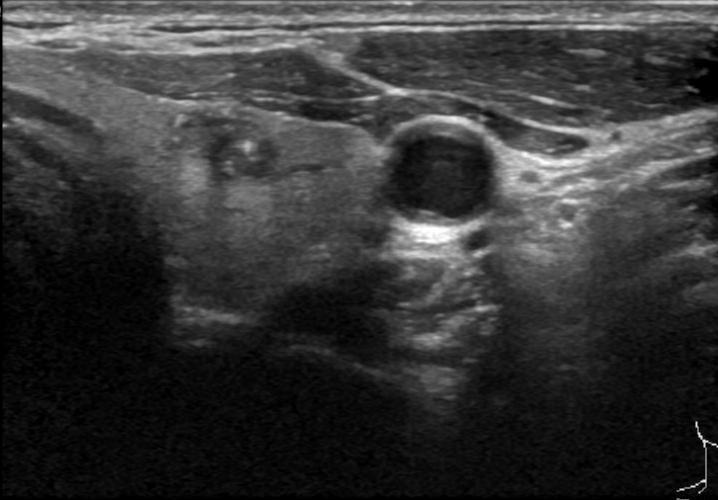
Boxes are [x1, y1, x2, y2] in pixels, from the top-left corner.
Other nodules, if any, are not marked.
B-mode ultrasound of the thyroid.
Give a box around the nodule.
[196, 109, 284, 194]
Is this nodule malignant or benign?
Malignant on biopsy.